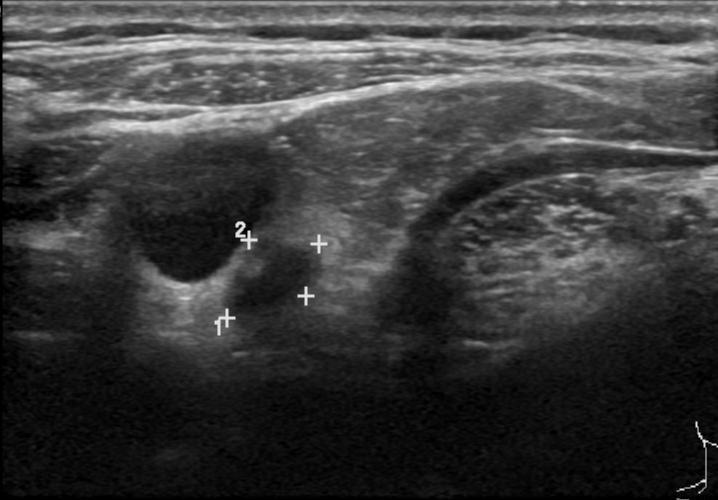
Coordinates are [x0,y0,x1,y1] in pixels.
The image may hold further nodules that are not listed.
Grey-scale thyroid ultrasound image.
{"nodules": [{"box": [220,244,320,319]}], "biopsy": "benign"}